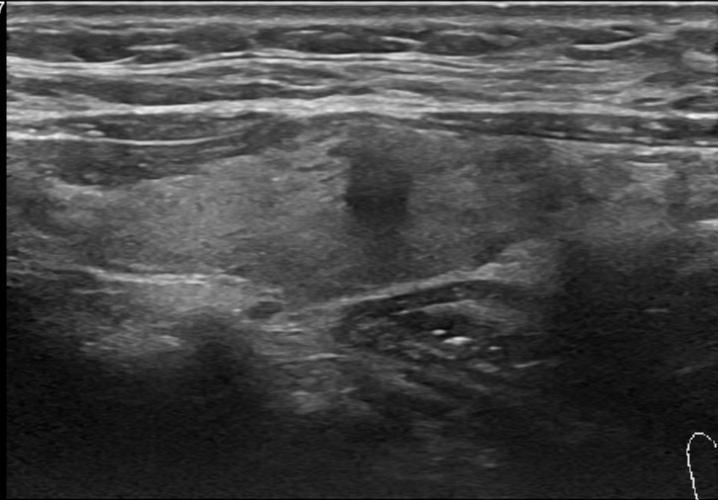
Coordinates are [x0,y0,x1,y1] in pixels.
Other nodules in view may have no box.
This is a B-mode ultrasound image of the thyroid gland.
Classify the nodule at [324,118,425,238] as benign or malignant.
It was malignant on biopsy.